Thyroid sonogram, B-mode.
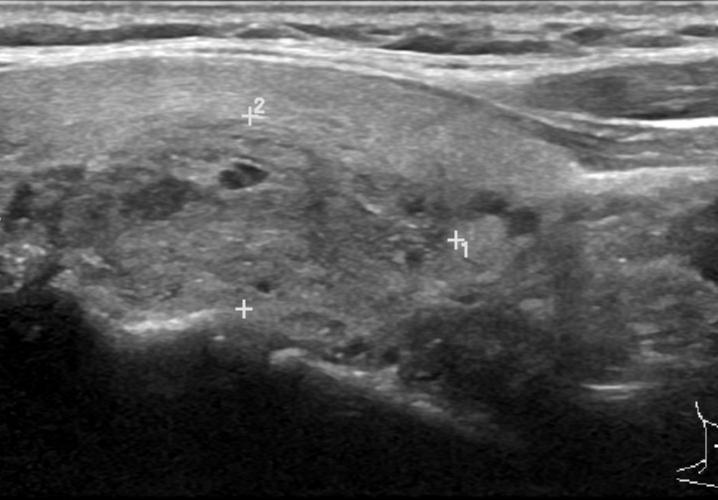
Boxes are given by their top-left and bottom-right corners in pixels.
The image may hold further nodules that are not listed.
Finding: There is a thyroid nodule at (1,114) to (438,302).
Outcome: Malignant.